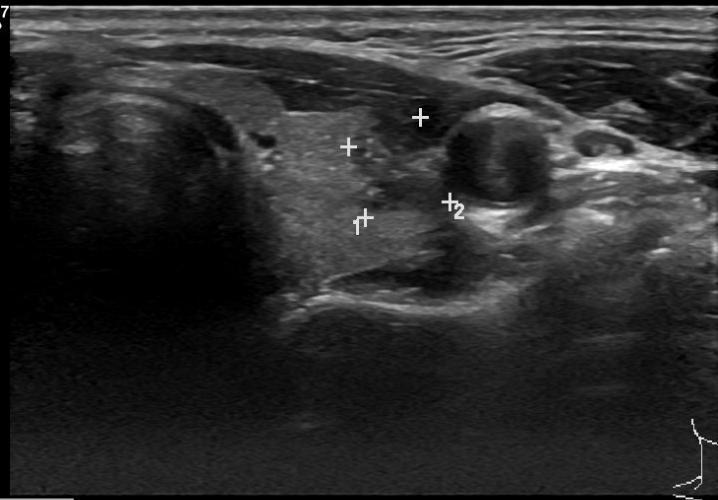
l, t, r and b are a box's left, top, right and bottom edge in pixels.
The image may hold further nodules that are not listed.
Neck ultrasound showing the thyroid, grey scale.
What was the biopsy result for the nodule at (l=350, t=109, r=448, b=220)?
Biopsy showed a malignant nodule.